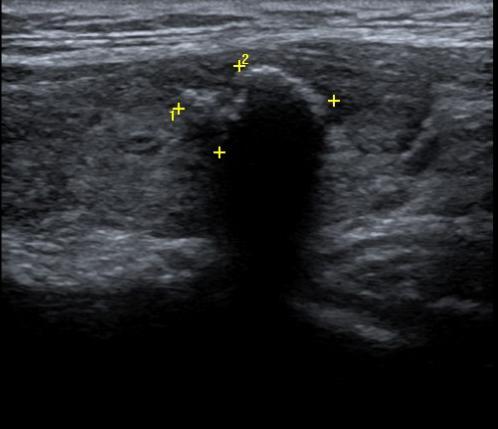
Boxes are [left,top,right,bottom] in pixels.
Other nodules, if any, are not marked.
Grey-scale thyroid ultrasound image.
Benign nodule (biopsy-confirmed): [179,67,328,141]. It spans about a third of the image width.